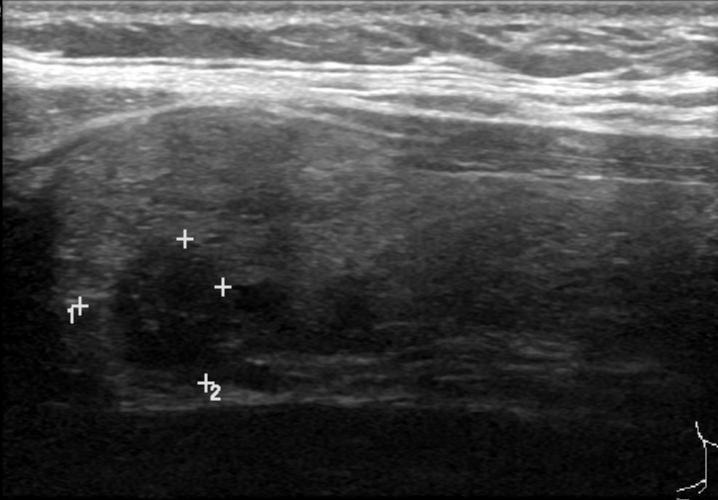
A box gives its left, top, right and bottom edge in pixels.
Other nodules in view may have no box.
This is a B-mode ultrasound image of the thyroid gland.
nodule box: [102, 230, 211, 389]
biopsy: malignant